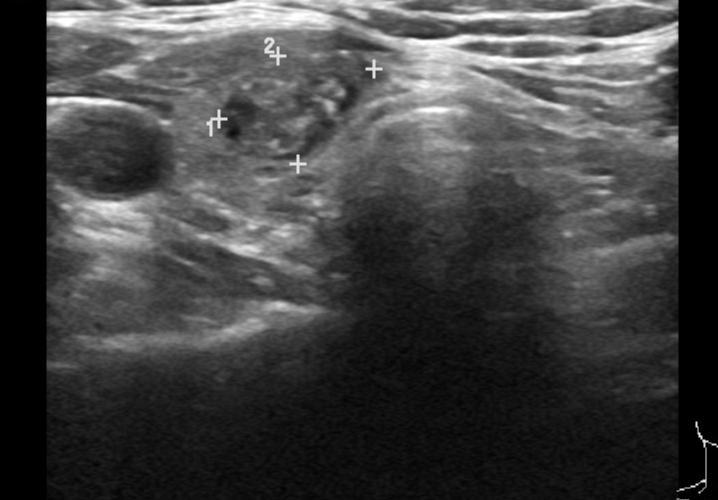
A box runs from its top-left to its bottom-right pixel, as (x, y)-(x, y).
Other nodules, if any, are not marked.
B-mode ultrasound of the thyroid.
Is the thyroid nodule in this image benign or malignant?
It was malignant on biopsy.
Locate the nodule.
(224, 58)-(357, 164)